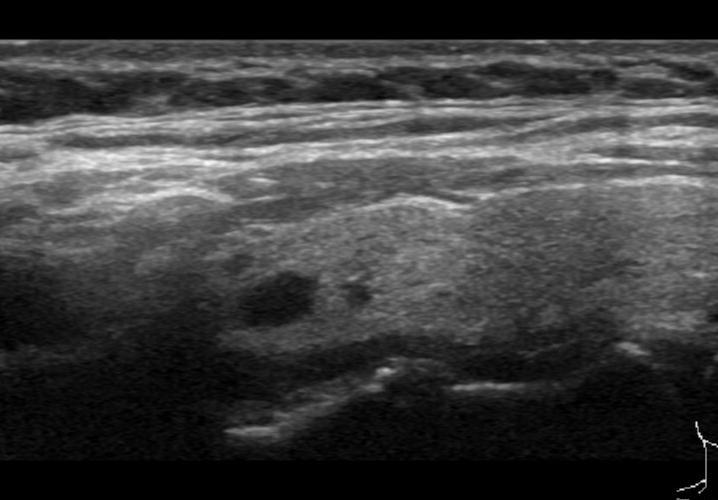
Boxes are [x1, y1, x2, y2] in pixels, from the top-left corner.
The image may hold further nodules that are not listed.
Neck ultrasound showing the thyroid, grey scale.
Location: [224, 271, 334, 333]
Pathology: malignant